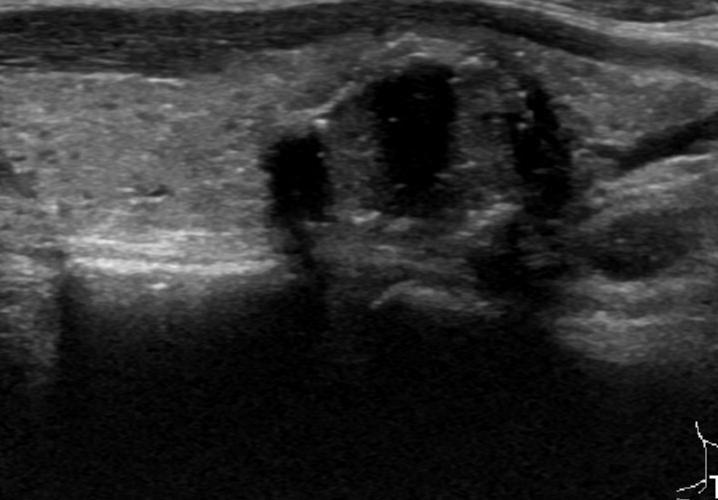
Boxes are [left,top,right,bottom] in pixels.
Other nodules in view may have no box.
Thyroid sonogram, B-mode.
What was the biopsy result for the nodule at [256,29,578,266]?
It was malignant on biopsy.